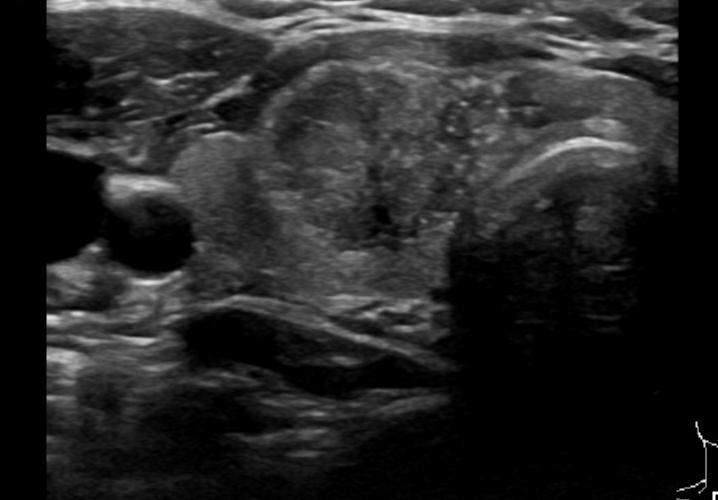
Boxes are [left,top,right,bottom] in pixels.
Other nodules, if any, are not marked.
This is a B-mode ultrasound image of the thyroid gland.
Biopsy-proven malignant nodule at [265,54,488,246].